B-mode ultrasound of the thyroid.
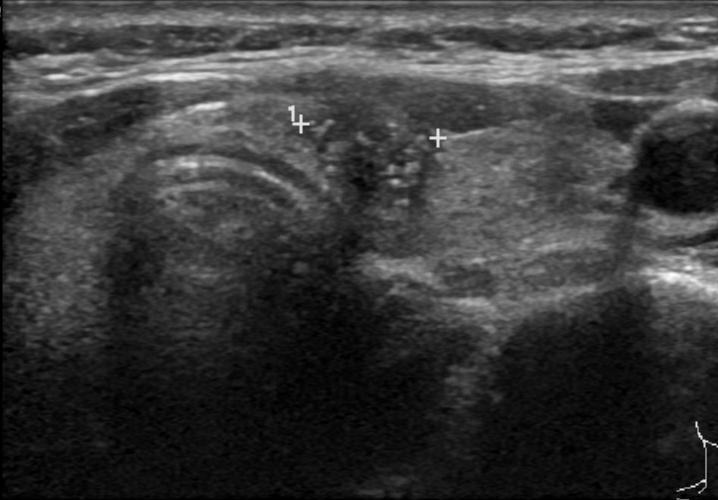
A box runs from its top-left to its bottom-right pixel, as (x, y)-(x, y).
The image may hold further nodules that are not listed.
Malignant nodule (biopsy-confirmed): (308, 101)-(437, 223).